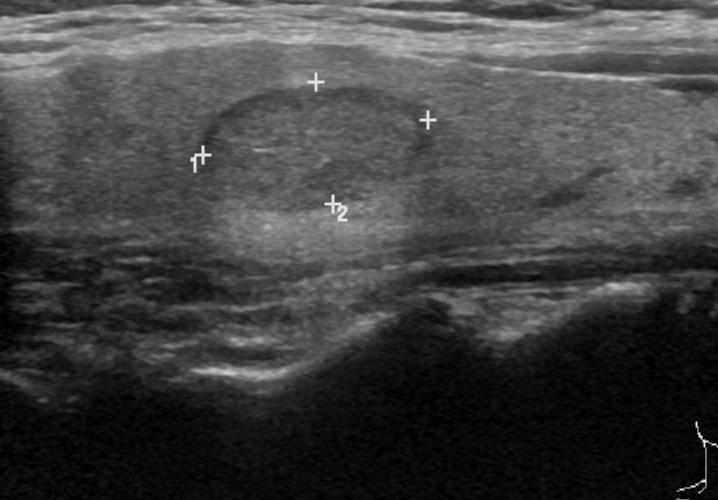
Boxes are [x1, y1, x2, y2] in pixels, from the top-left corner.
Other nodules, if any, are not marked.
Grey-scale thyroid ultrasound image.
Benign nodule (biopsy-confirmed): [197, 90, 428, 211]. It spans about a third of the image width.